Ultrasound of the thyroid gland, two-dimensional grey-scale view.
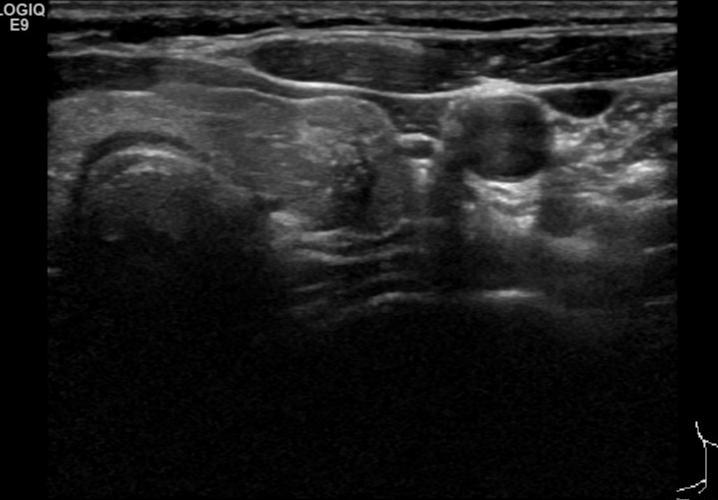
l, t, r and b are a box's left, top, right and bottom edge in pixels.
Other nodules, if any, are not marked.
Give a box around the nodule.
The nodule is at (l=317, t=111, r=385, b=219).
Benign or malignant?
Malignant.